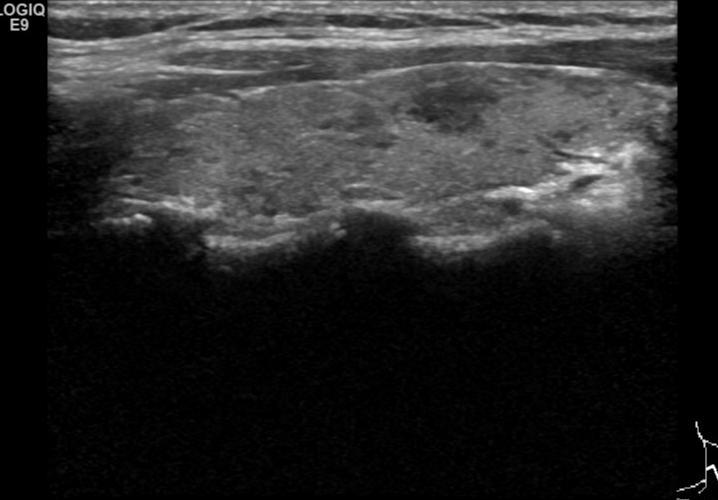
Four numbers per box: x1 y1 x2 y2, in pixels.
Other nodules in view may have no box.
Grey-scale thyroid ultrasound image.
Finding: There is a thyroid nodule at (385 74 505 140).
Outcome: Benign nodule.